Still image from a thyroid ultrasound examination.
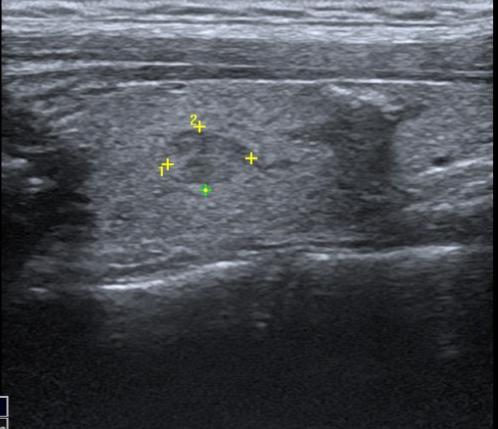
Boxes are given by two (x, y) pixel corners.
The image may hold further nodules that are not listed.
Findings: The nodule is at (166, 129)-(246, 185). Its width is about a sixth of the image's.
Pathology: Benign nodule.